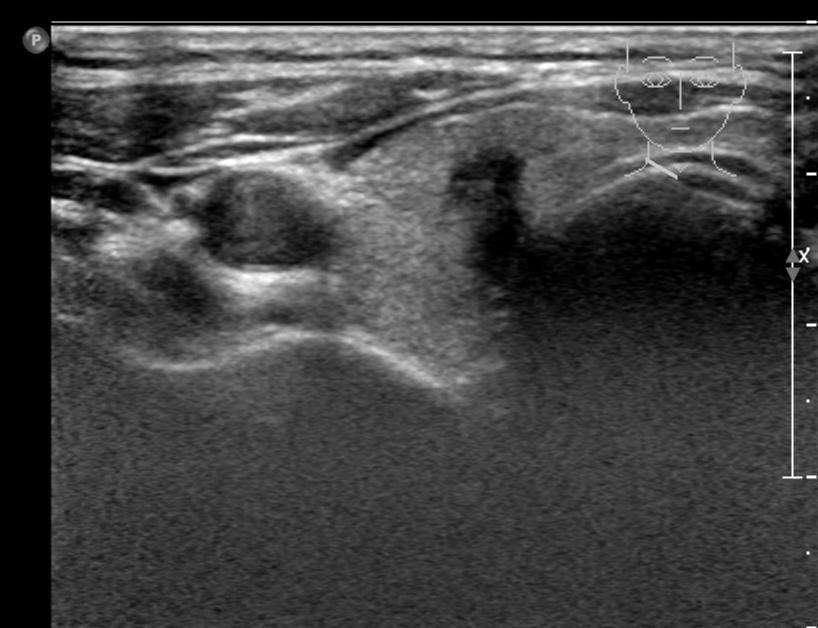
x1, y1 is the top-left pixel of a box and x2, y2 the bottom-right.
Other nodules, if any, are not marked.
This is a B-mode ultrasound image of the thyroid gland.
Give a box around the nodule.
The nodule is at (x1=448 y1=136 x2=531 y2=241).
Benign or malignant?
Malignant on biopsy.